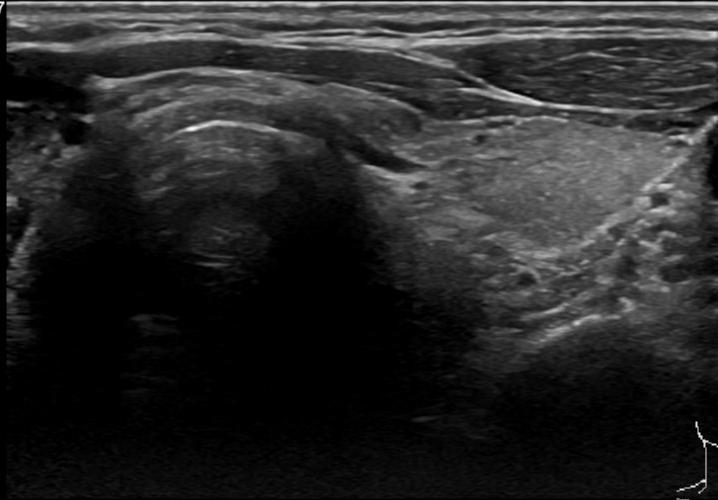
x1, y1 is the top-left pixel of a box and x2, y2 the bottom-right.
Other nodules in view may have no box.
This is a B-mode ultrasound image of the thyroid gland.
A benign thyroid nodule, confirmed by biopsy, at (x1=378 y1=98 x2=429 y2=151). Its width is under a tenth of the image's.